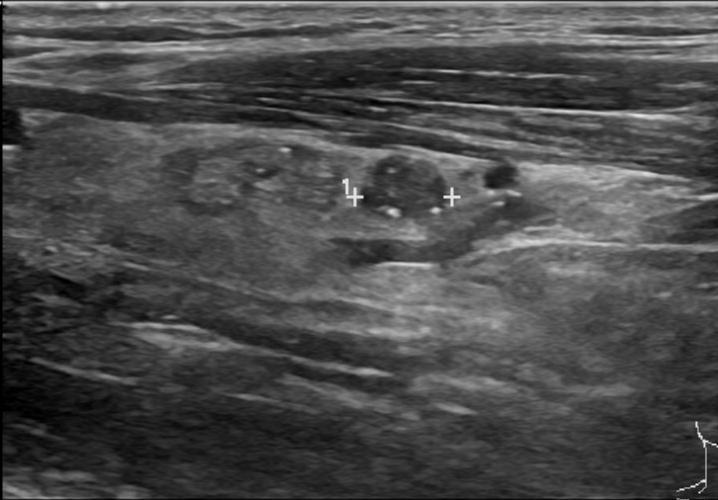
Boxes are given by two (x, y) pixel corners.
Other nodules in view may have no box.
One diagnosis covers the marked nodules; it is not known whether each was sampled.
Ultrasound of the thyroid gland, two-dimensional grey-scale view.
Two nodules are marked, from left to right: (156, 122)-(328, 219); (354, 148)-(454, 224). One diagnosis is recorded for this image: malignant.